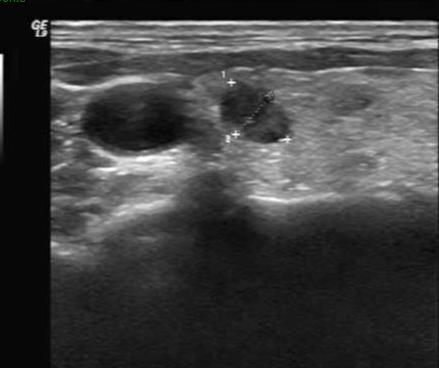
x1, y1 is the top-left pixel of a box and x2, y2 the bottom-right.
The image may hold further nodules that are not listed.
This is a B-mode ultrasound image of the thyroid gland.
Findings: A thyroid nodule occupies (x1=209 y1=77 x2=293 y2=145).
Pathology: Malignant.